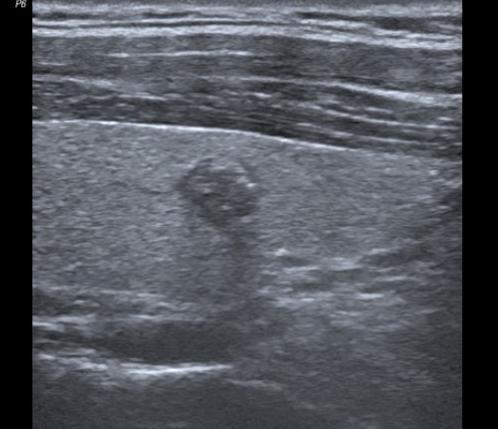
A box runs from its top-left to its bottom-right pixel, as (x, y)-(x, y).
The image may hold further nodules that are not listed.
B-mode ultrasound of the thyroid.
biopsy: malignant
nodule box: (171, 149)-(271, 232)